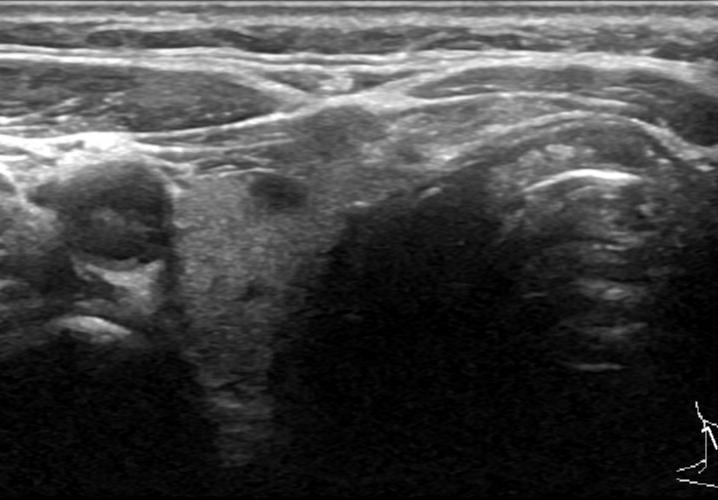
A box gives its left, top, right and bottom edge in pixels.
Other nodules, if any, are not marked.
Ultrasound of the thyroid gland, two-dimensional grey-scale view.
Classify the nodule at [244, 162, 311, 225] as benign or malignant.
Benign on biopsy.